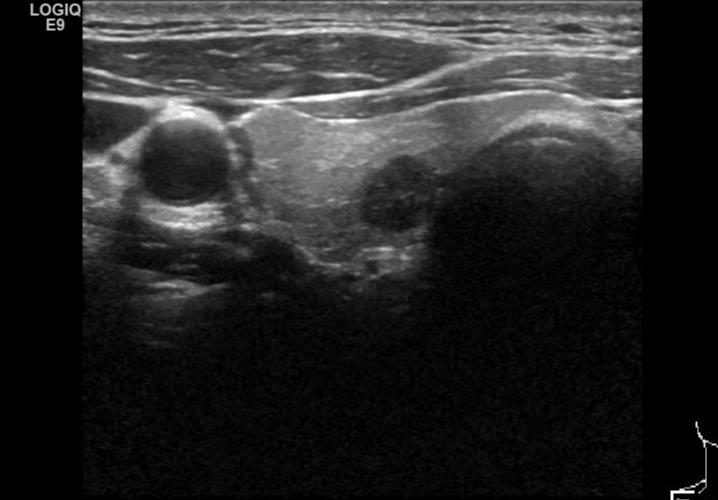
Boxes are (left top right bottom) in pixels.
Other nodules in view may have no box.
B-mode thyroid ultrasound.
biopsy: malignant
nodule box: (356 148 441 241)